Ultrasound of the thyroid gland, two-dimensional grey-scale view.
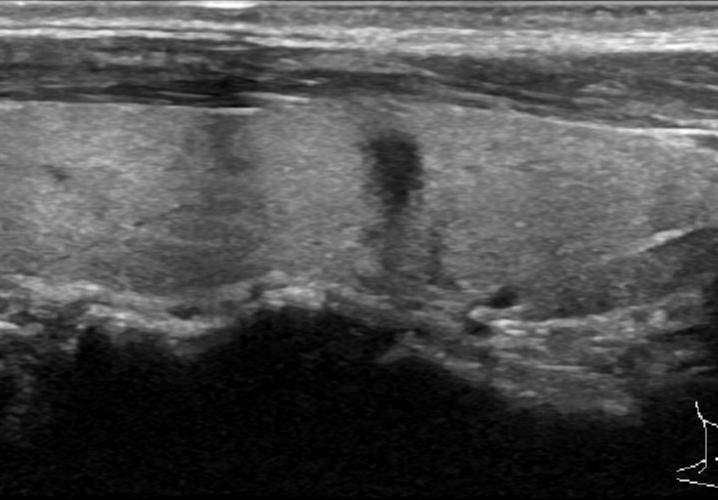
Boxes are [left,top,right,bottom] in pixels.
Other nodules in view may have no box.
Location: [352,122,433,220]
Pathology: malignant